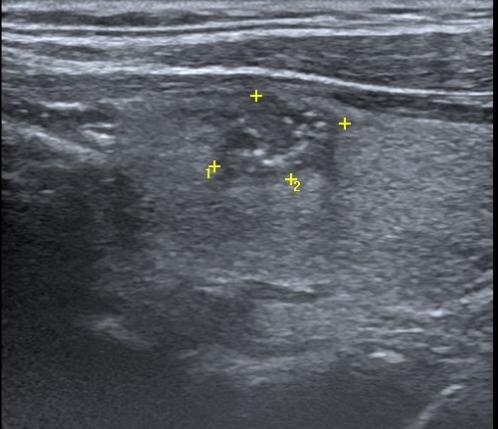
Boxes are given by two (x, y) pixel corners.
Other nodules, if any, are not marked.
Neck ultrasound showing the thyroid, grey scale.
A nodule lies at (214, 99)-(338, 183). Malignant on biopsy.